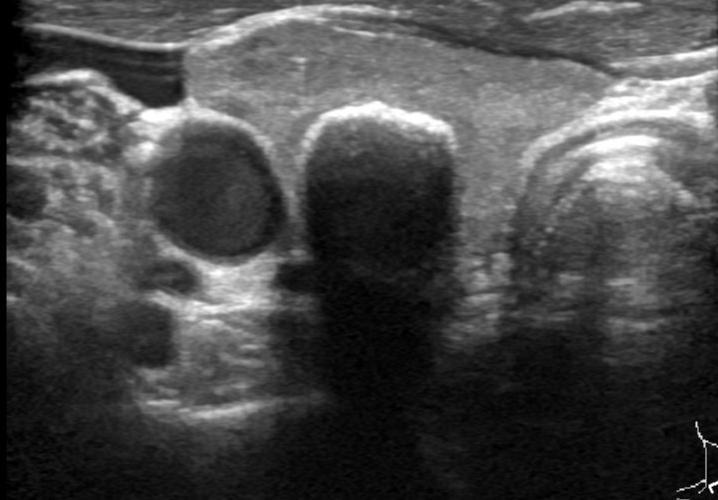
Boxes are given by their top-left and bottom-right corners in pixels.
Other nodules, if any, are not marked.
B-mode thyroid ultrasound.
Biopsy-proven benign nodule at (280,84) to (475,253). It spans about a quarter of the image width.